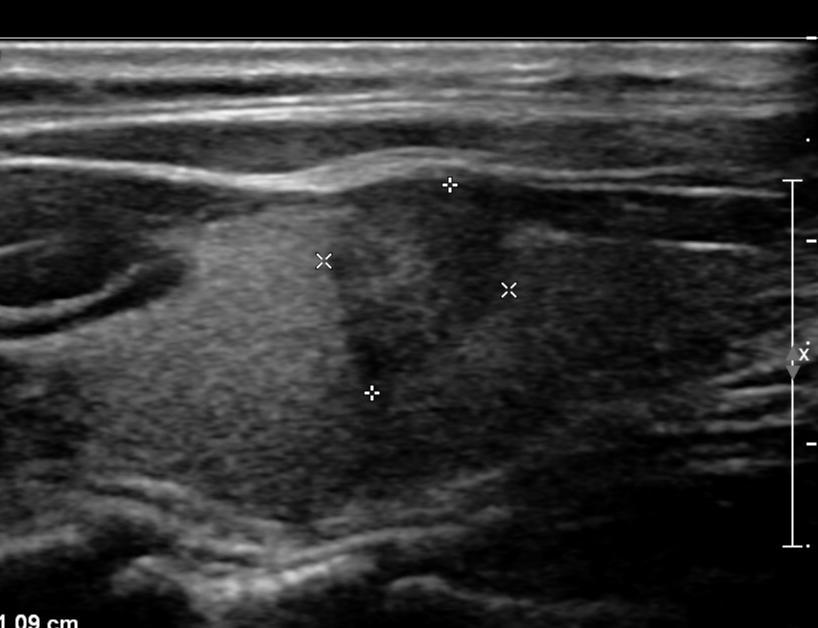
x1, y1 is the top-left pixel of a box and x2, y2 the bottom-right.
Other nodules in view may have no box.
Ultrasound of the thyroid gland, two-dimensional grey-scale view.
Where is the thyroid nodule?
The nodule is at (x1=330 y1=186 x2=501 y2=379).
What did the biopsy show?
Biopsy showed a malignant nodule.